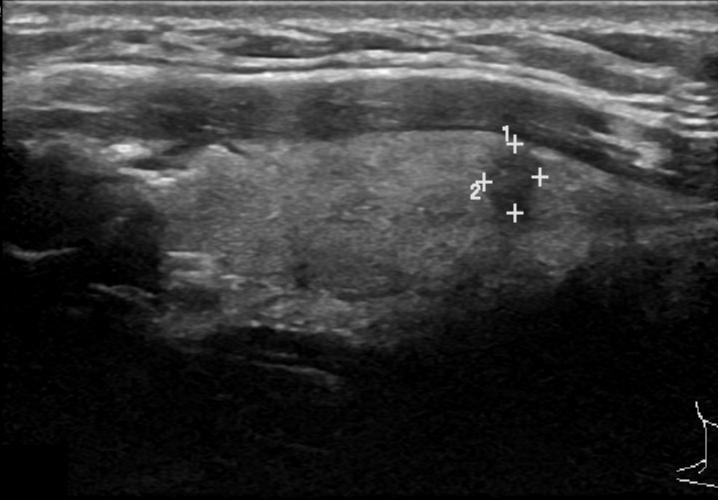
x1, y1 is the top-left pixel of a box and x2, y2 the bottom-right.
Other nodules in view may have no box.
Neck ultrasound showing the thyroid, grey scale.
Finding: There is a thyroid nodule at (x1=489 y1=142 x2=535 y2=210). It spans less than a tenth of the image width.
Outcome: Malignant nodule.